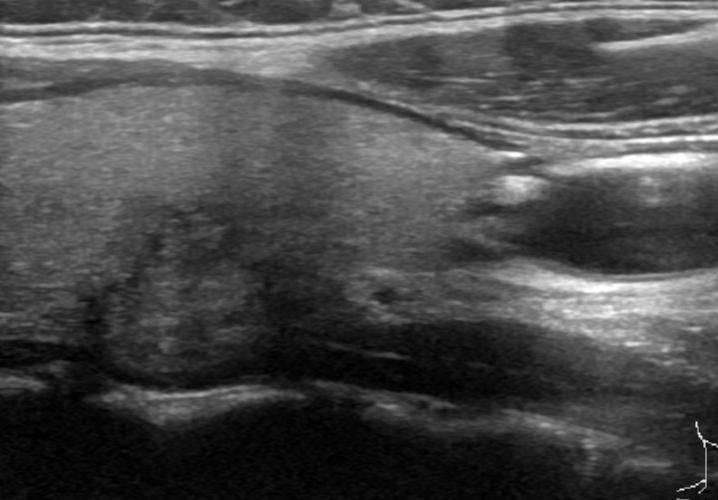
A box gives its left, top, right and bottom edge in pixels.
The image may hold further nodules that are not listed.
Neck ultrasound showing the thyroid, grey scale.
Biopsy-proven malignant nodule at [80, 187, 325, 380].